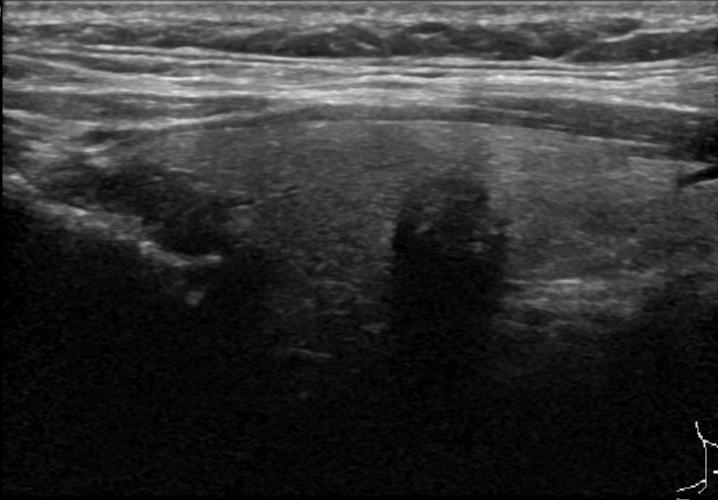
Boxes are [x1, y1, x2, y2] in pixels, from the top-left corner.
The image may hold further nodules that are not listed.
Thyroid sonogram, B-mode.
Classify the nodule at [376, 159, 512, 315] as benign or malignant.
It was malignant on biopsy.